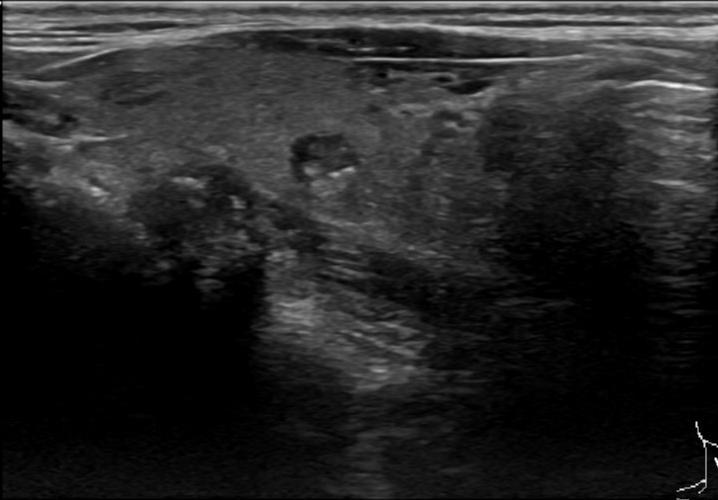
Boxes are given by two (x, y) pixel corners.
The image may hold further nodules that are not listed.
Thyroid sonogram, B-mode.
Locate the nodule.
The nodule is at (283, 130)-(365, 193).
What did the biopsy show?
Malignant.